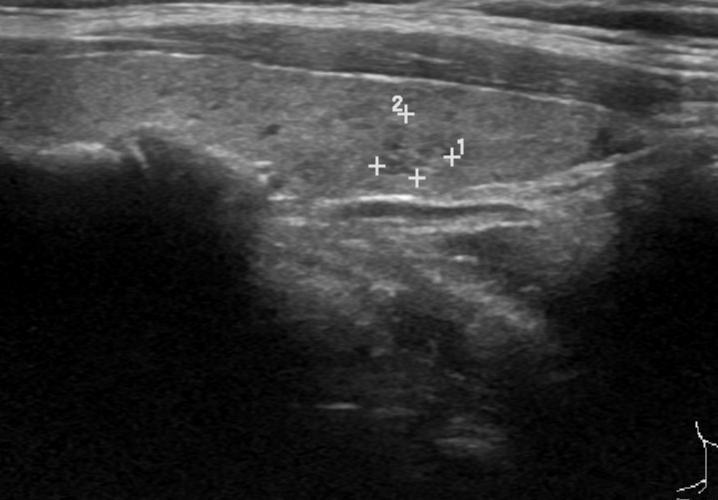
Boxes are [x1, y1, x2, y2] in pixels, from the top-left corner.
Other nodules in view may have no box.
Still image from a thyroid ultrasound examination.
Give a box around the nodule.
[370, 113, 448, 171]
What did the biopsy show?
It was benign on biopsy.